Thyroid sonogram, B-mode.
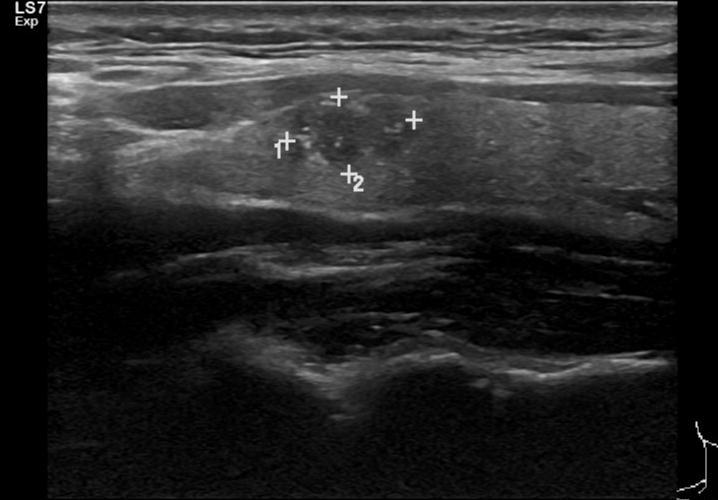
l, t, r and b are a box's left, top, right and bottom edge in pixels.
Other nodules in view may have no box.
Finding: A thyroid nodule occupies (l=289, t=101, r=406, b=168).
Outcome: Malignant.